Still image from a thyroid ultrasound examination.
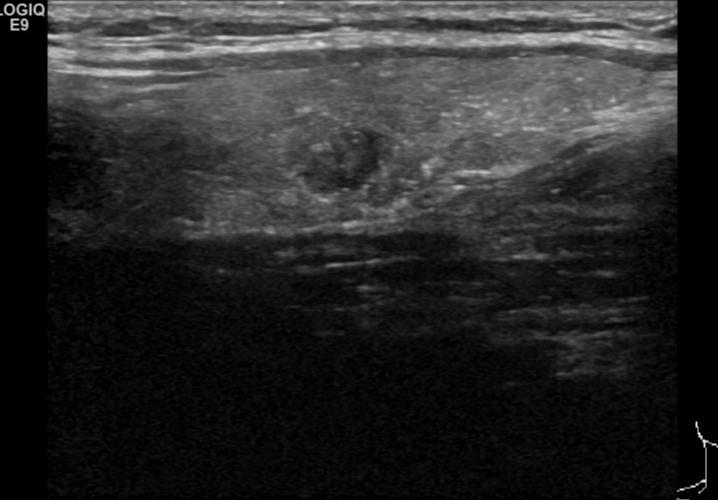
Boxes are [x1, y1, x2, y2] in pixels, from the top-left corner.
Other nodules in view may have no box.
Nodule: [270, 110, 393, 204]
Biopsy result: malignant